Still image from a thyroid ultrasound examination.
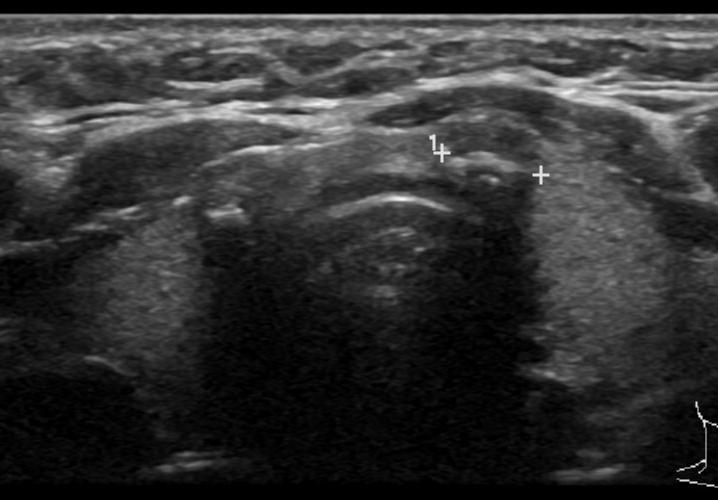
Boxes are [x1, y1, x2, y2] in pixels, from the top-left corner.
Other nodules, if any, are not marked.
Findings: There is a thyroid nodule at [448, 134, 533, 212].
Pathology: Malignant.